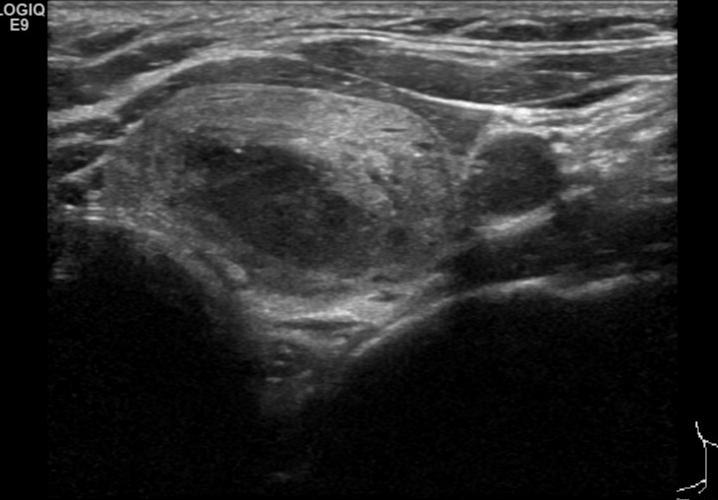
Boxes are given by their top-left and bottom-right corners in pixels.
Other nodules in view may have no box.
Neck ultrasound showing the thyroid, grey scale.
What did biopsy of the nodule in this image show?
It was benign on biopsy.
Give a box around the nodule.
(127,89) to (441,304)